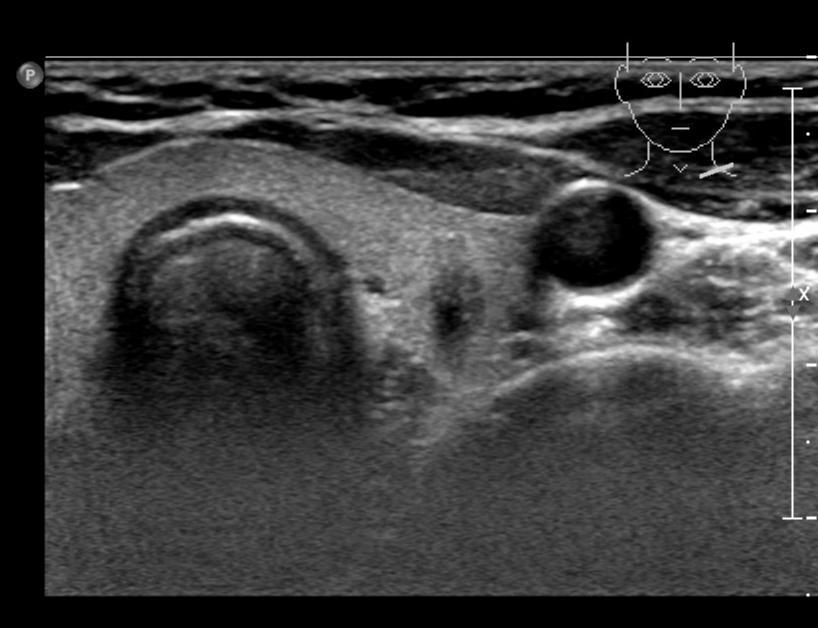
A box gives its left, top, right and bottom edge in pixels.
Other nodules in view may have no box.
B-mode thyroid ultrasound.
Findings: There is a thyroid nodule at [424, 254, 495, 347].
Pathology: Malignant.